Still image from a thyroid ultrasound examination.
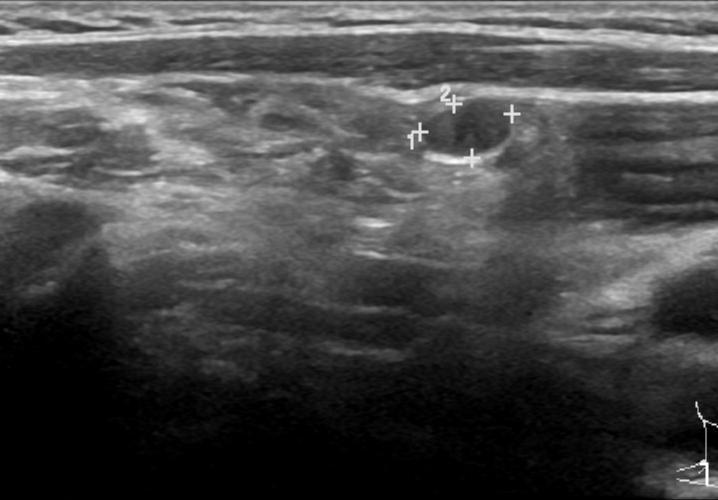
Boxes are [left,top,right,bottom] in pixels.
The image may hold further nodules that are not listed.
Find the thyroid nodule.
[418,99,517,163]
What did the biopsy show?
Biopsy showed a benign nodule.